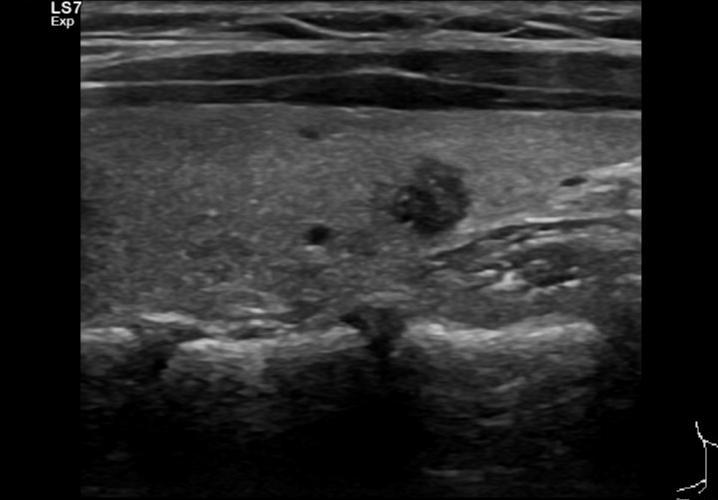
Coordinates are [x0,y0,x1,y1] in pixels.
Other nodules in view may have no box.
Neck ultrasound showing the thyroid, grey scale.
A nodule lies at [373,154,487,253]. The biopsy-confirmed diagnosis is malignant.